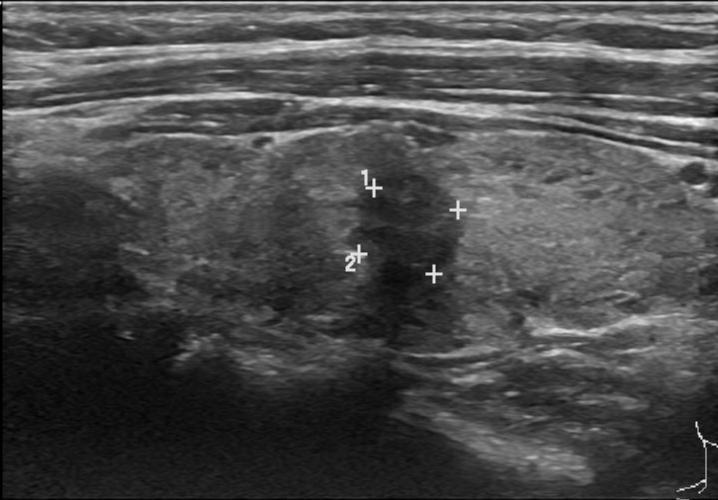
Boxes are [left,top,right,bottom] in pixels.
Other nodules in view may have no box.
Still image from a thyroid ultrasound examination.
Nodule: [354,162,473,288]
Biopsy result: malignant